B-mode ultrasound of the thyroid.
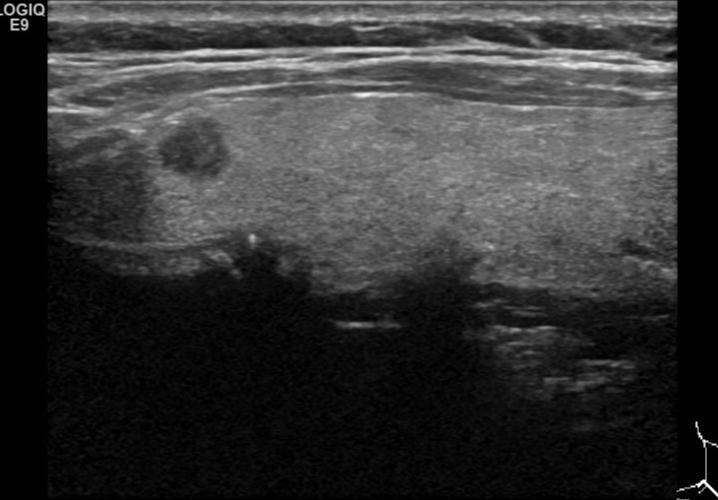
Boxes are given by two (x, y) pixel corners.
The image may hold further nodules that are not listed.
A malignant thyroid nodule, confirmed by biopsy, at (152, 105)-(232, 182). Its width is about a tenth of the image's.